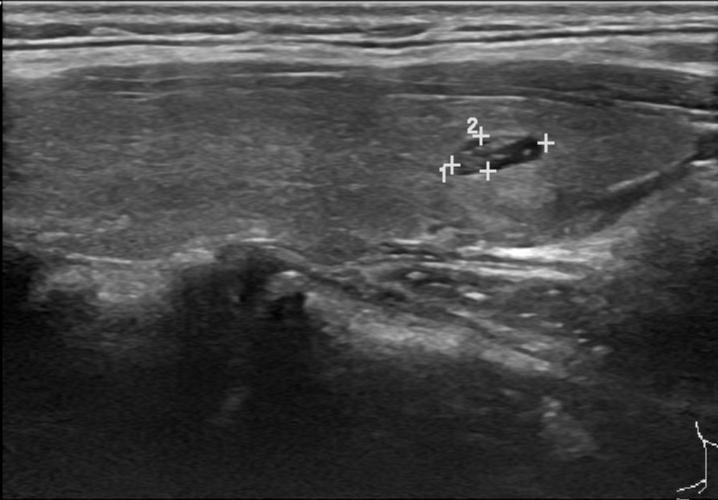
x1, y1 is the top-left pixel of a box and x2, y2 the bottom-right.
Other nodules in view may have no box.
B-mode thyroid ultrasound.
Thyroid nodule at (x1=453 y1=137 x2=537 y2=171). It spans about an eighth of the image width. Biopsy showed it to be benign.